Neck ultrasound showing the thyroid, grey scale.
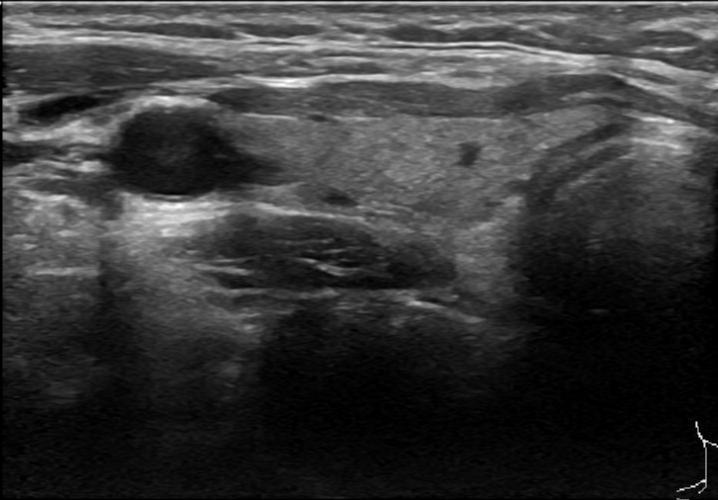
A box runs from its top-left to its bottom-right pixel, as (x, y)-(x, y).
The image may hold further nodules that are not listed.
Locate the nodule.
(441, 126)-(496, 175)
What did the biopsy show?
Benign.